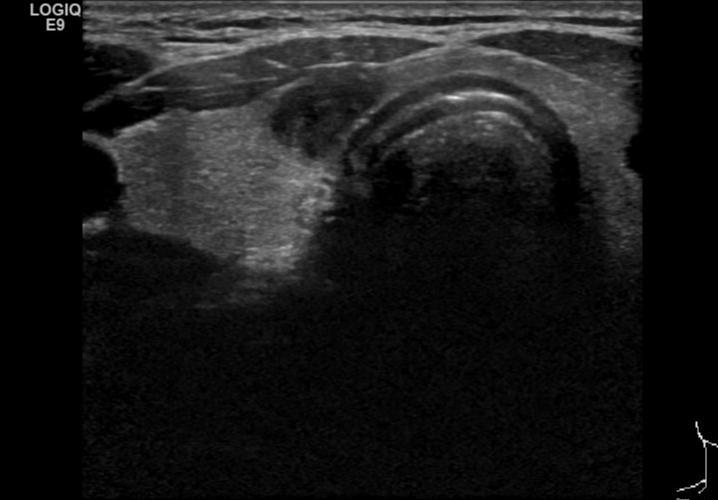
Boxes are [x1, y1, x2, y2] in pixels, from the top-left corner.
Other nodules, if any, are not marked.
Ultrasound of the thyroid gland, two-dimensional grey-scale view.
Biopsy result: malignant
Nodule: [263, 58, 400, 162]